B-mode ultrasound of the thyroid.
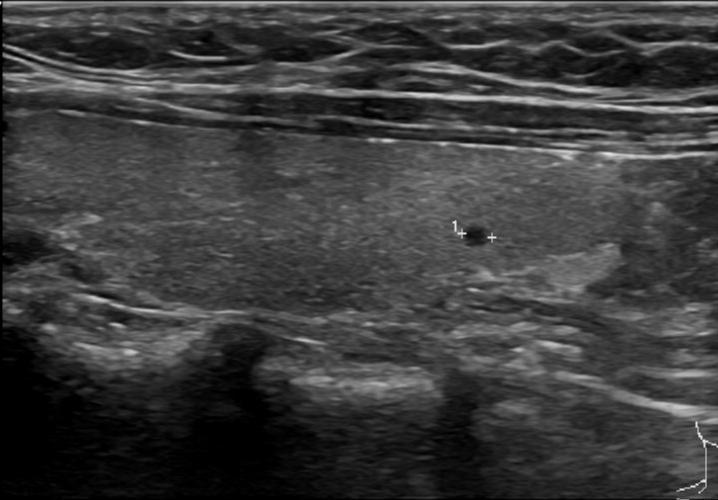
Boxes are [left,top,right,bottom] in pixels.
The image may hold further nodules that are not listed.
{"nodules": [{"box": [462,214,488,256]}], "biopsy": "benign"}